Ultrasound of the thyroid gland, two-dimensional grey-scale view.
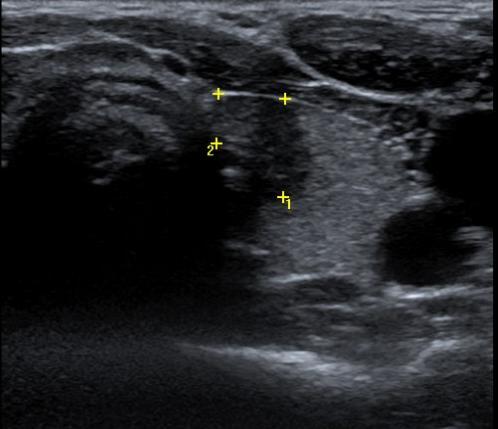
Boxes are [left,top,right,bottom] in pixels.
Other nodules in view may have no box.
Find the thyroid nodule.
[202,94,303,207]
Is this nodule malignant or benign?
Malignant on biopsy.